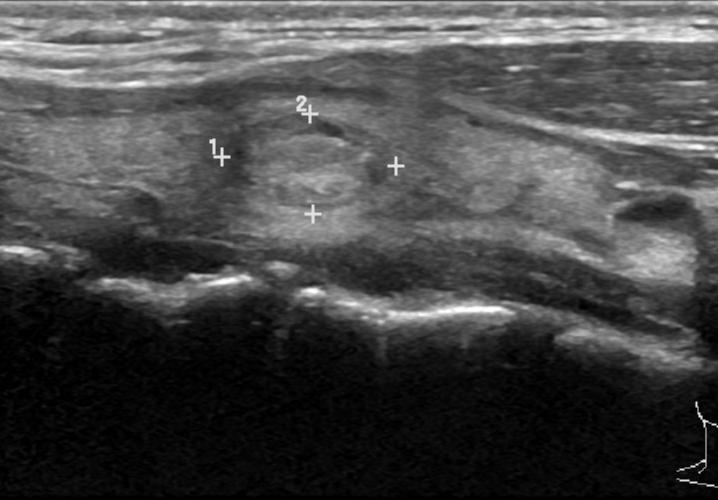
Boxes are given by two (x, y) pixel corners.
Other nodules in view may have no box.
Ultrasound of the thyroid gland, two-dimensional grey-scale view.
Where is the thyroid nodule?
(228, 109)-(386, 212)
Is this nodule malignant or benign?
Biopsy showed a benign nodule.